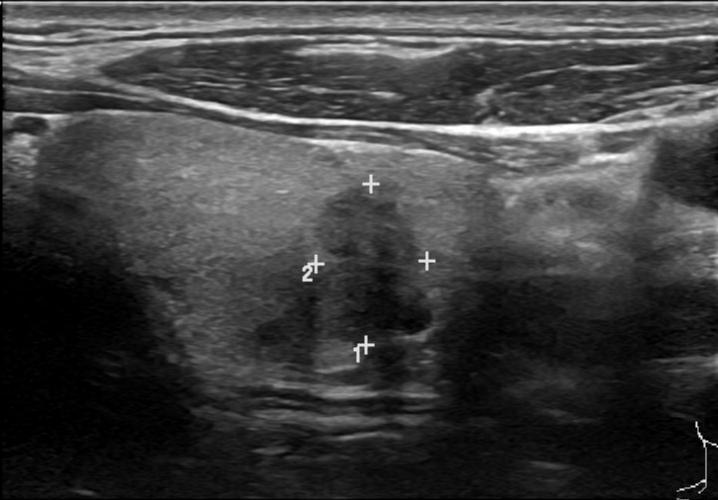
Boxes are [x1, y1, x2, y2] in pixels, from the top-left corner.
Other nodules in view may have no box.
This is a B-mode ultrasound image of the thyroid gland.
Malignant nodule (biopsy-confirmed): [316, 171, 437, 341].